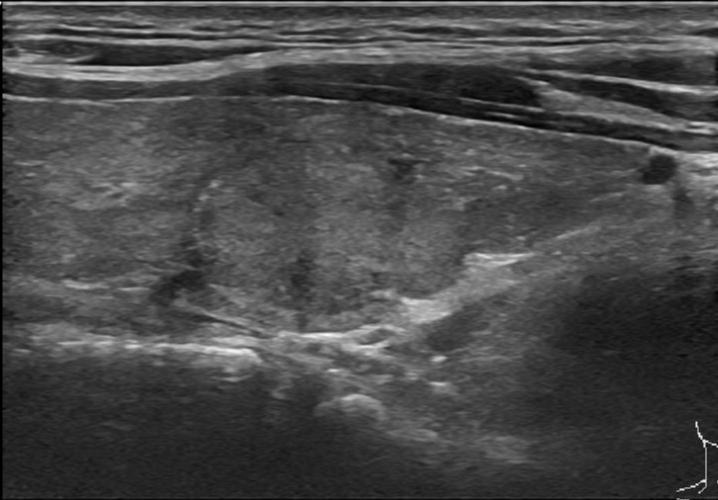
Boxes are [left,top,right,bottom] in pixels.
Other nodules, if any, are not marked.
B-mode ultrasound of the thyroid.
Ultrasound: A thyroid nodule is seen at [181,142,485,311].
Biopsy: Benign nodule.